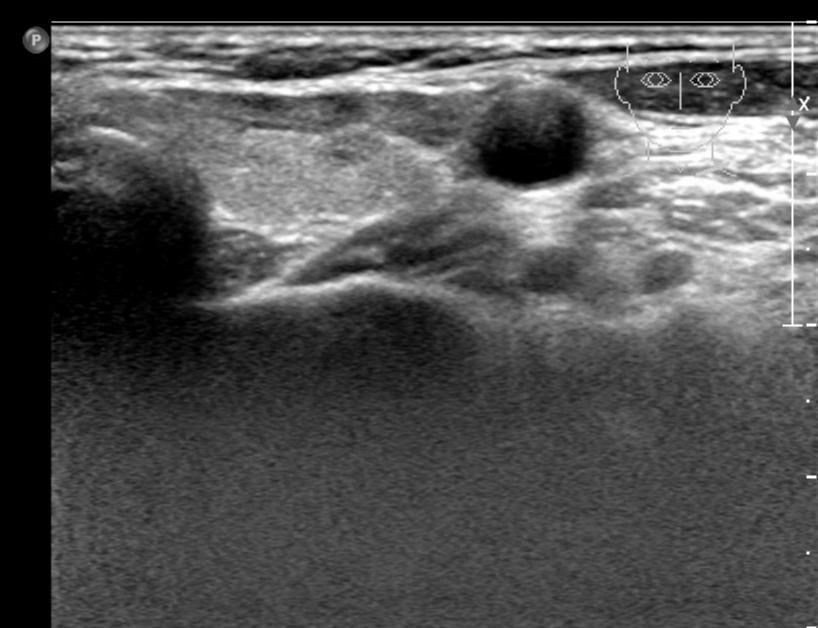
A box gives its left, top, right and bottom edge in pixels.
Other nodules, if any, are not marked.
Still image from a thyroid ultrasound examination.
Finding: A nodule lies at [325, 116, 399, 169].
Outcome: Benign.